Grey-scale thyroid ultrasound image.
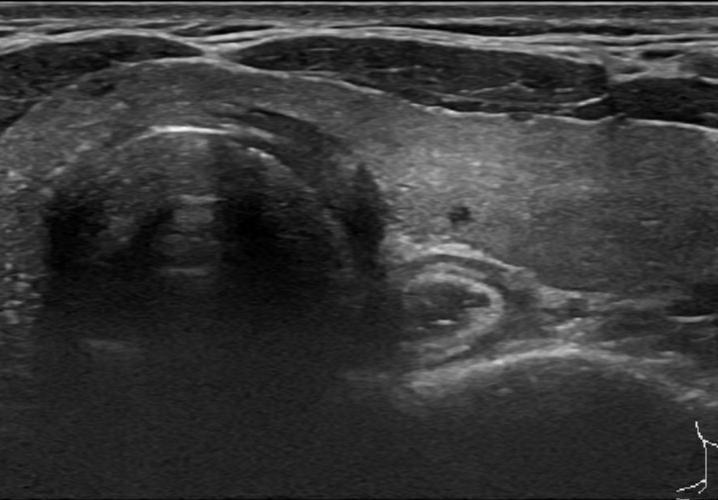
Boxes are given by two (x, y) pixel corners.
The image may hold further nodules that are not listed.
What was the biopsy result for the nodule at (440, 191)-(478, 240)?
It was benign on biopsy.